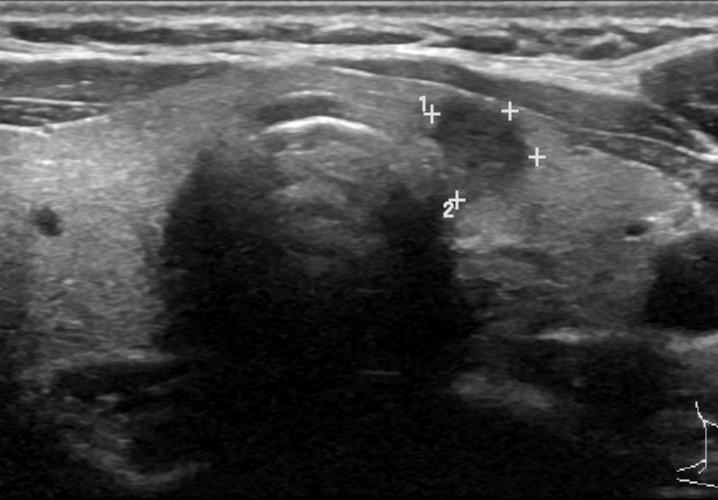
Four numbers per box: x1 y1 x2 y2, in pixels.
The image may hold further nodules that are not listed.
Still image from a thyroid ultrasound examination.
A nodule lies at (424 85 534 198). Malignant on biopsy.